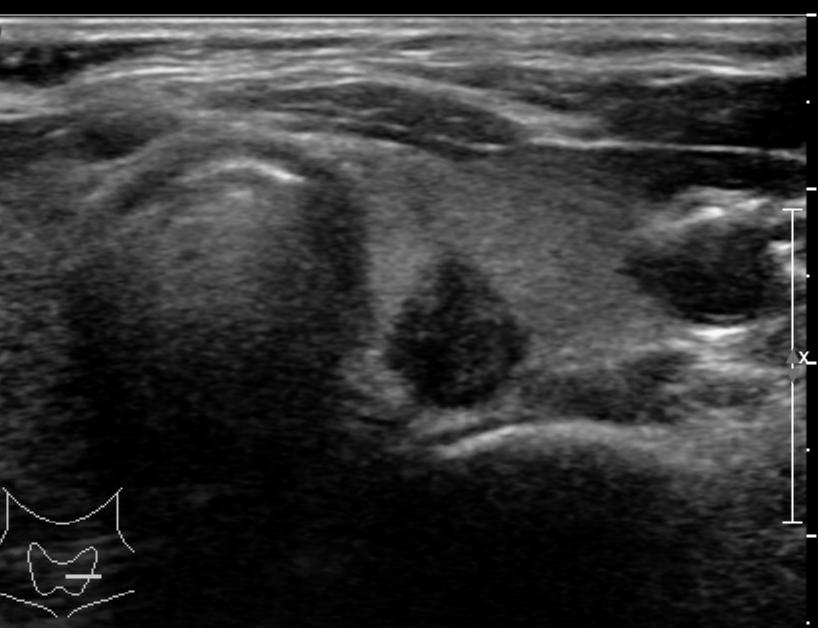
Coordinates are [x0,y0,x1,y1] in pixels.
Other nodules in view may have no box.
This is a B-mode ultrasound image of the thyroid gland.
Ultrasound: A nodule lies at [381,232,533,421].
Biopsy: Malignant.